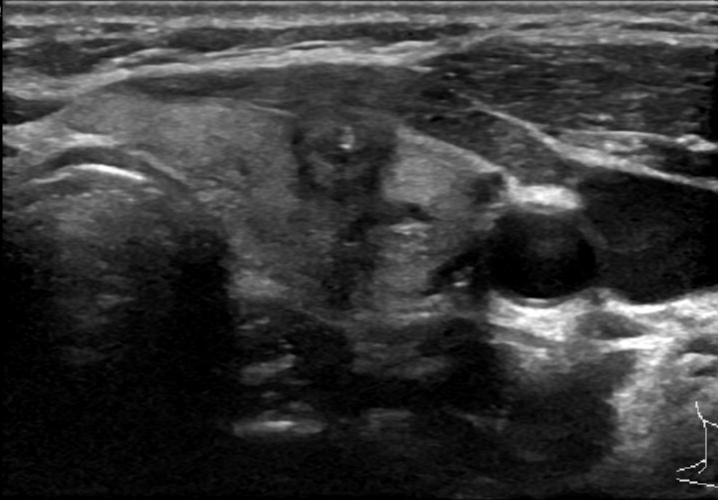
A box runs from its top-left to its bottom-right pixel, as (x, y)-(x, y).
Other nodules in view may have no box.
B-mode ultrasound of the thyroid.
biopsy: malignant
nodule box: (279, 94)-(401, 202)